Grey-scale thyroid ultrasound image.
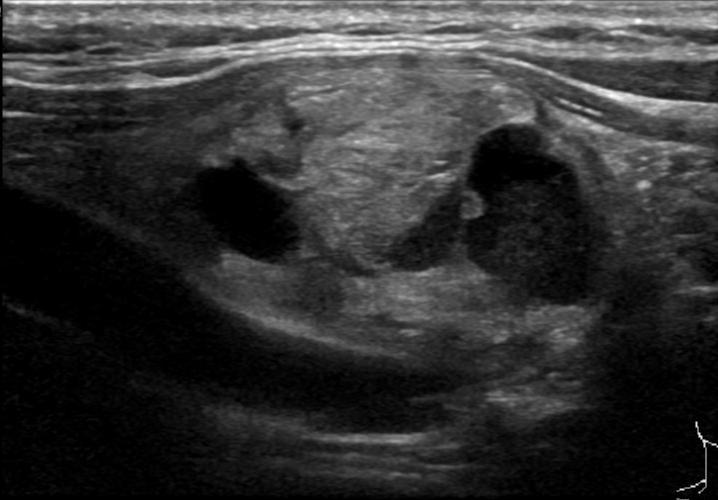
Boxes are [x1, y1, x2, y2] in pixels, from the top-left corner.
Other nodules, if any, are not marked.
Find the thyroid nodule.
The nodule is at [168, 69, 623, 355].
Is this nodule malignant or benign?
Benign.